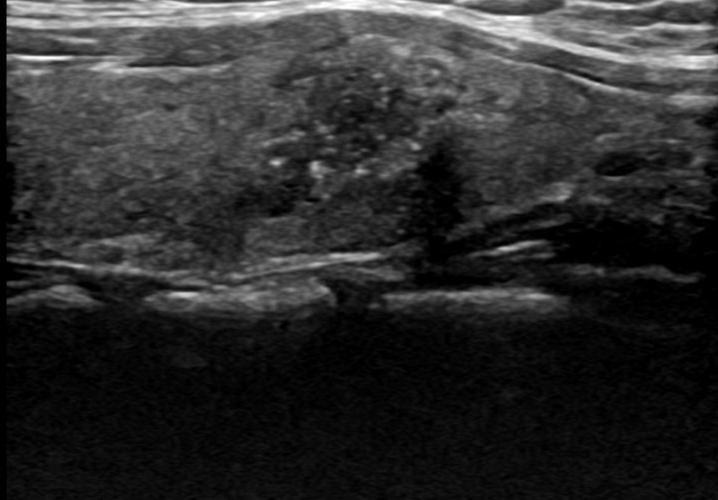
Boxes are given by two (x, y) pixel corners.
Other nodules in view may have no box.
Still image from a thyroid ultrasound examination.
Findings: A thyroid nodule is seen at (251, 17)-(477, 220).
Pathology: Malignant.